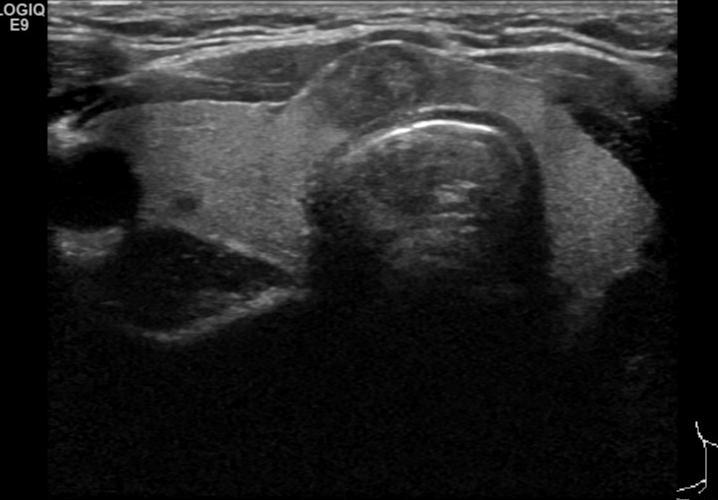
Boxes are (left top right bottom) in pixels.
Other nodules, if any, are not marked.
B-mode thyroid ultrasound.
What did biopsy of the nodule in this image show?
Biopsy showed a malignant nodule.
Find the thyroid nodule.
The nodule is at (307 37 442 143).